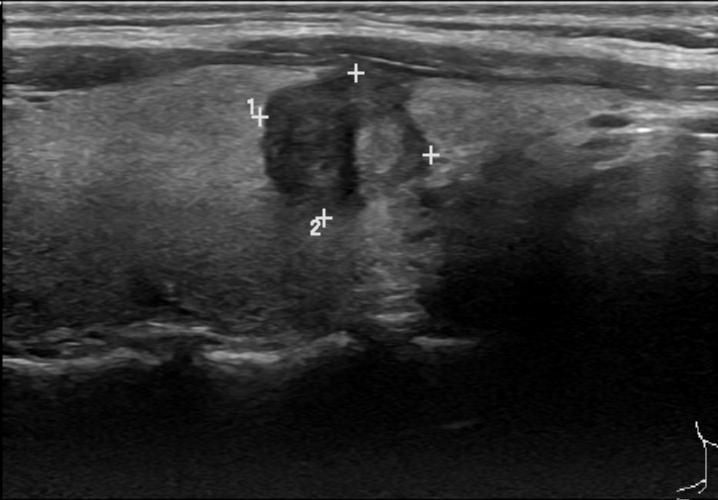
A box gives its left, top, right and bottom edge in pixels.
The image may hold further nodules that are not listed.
B-mode thyroid ultrasound.
A nodule lies at [255, 59, 437, 218]. Its width is about a quarter of the image's. Biopsy result: malignant.